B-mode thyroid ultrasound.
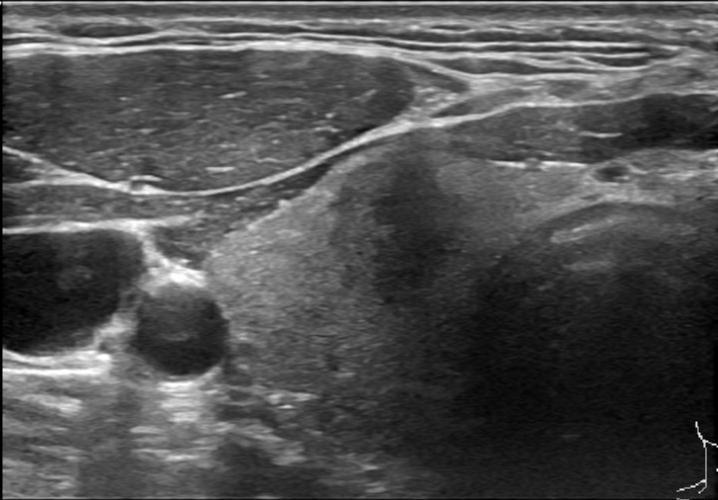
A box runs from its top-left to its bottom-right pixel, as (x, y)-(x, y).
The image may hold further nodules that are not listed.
There is a thyroid nodule at (313, 142)-(473, 301). The biopsy-confirmed diagnosis is malignant.